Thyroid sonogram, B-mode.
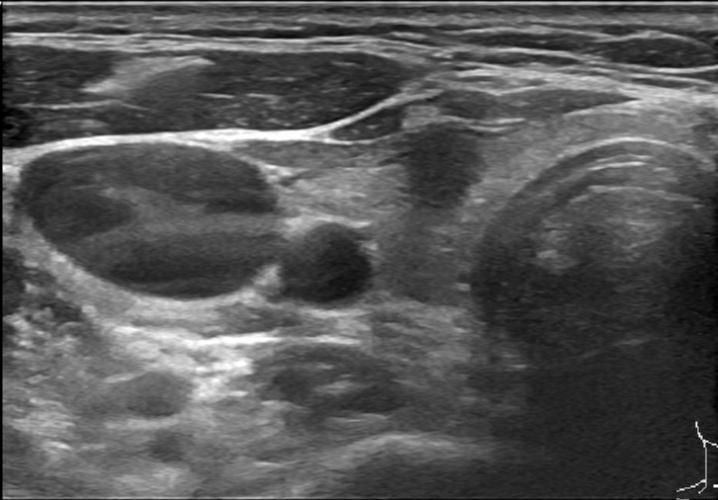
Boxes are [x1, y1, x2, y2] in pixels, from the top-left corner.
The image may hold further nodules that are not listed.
{"nodules": [{"box": [397, 119, 491, 214]}], "biopsy": "malignant"}